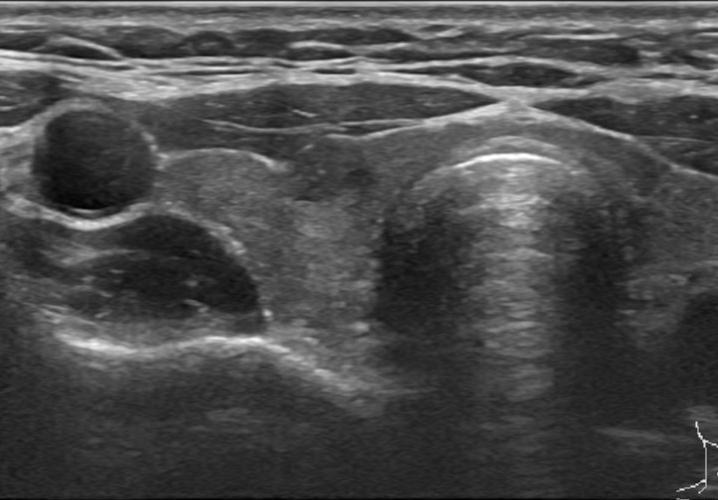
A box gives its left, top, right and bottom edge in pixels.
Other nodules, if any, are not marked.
Ultrasound of the thyroid gland, two-dimensional grey-scale view.
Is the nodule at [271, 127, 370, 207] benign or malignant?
Biopsy showed a benign nodule.